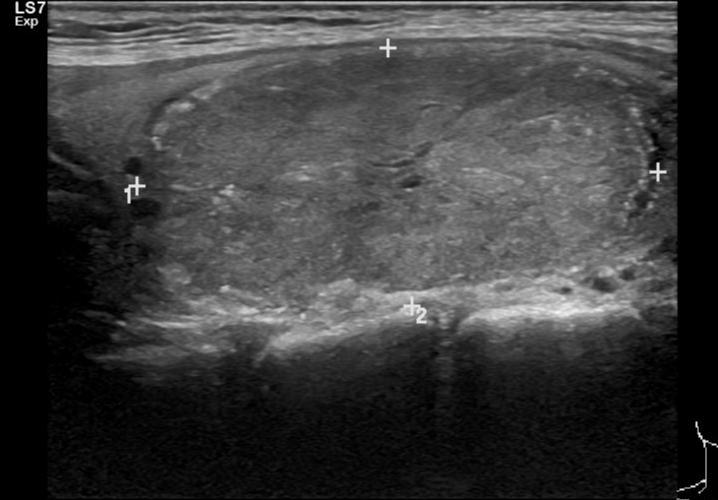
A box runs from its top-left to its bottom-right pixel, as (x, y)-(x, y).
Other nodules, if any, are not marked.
B-mode thyroid ultrasound.
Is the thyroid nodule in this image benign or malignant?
It was malignant on biopsy.
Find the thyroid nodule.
At (144, 53)-(657, 304).